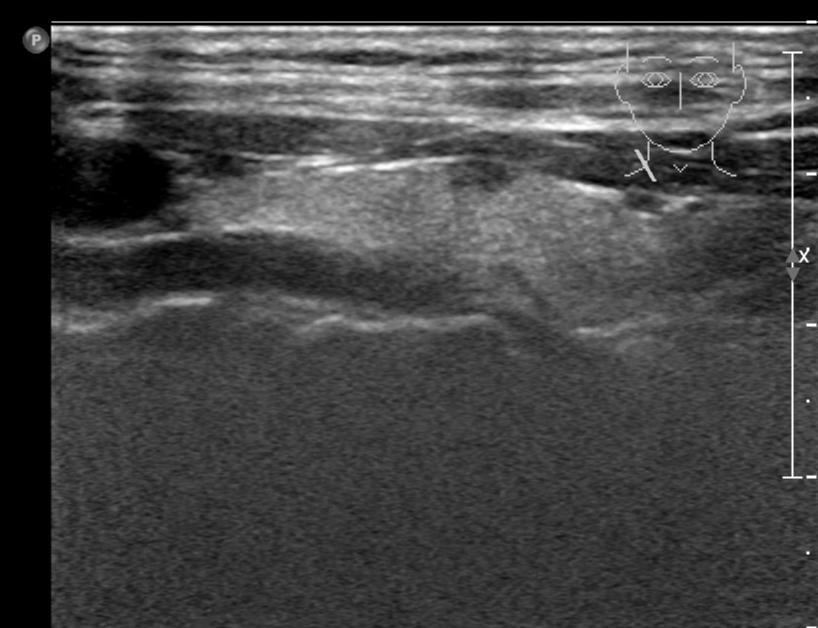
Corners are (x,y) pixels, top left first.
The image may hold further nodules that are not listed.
Still image from a thyroid ultrasound examination.
Benign nodule (biopsy-confirmed): (436,150) to (530,207).